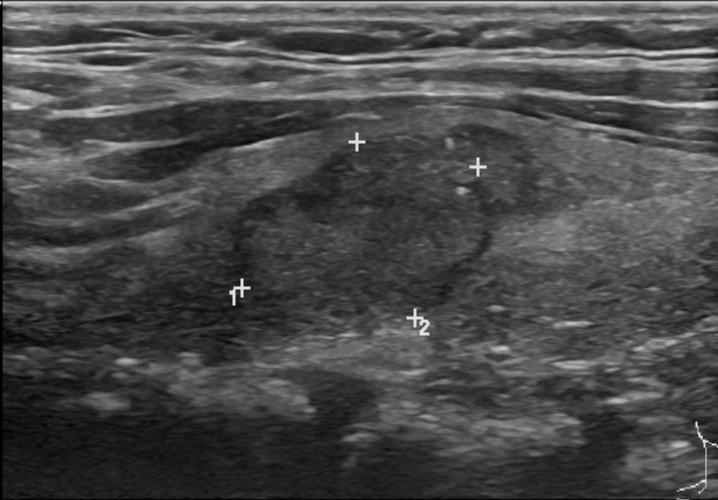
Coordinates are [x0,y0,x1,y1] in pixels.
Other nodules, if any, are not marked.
Grey-scale thyroid ultrasound image.
Biopsy-proven malignant nodule at [231,140,492,332]. It spans about a third of the image width.